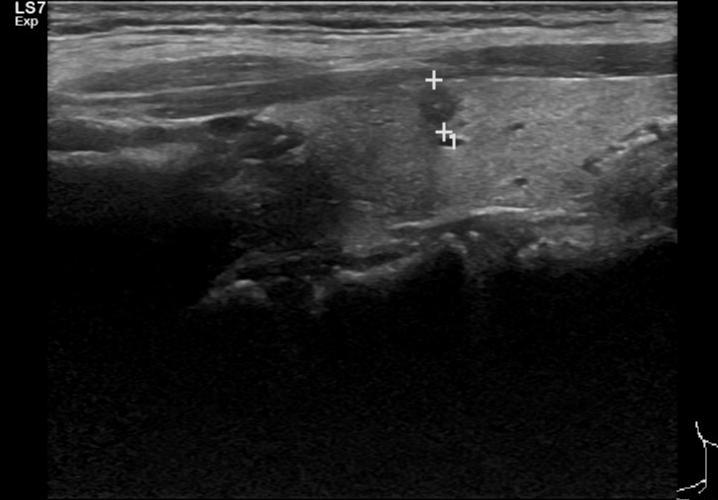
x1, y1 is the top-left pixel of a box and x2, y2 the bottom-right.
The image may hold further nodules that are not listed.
Neck ultrasound showing the thyroid, grey scale.
A thyroid nodule is seen at (x1=420 y1=86 x2=466 y2=130). Its width is under a tenth of the image's. The biopsy-confirmed diagnosis is malignant.